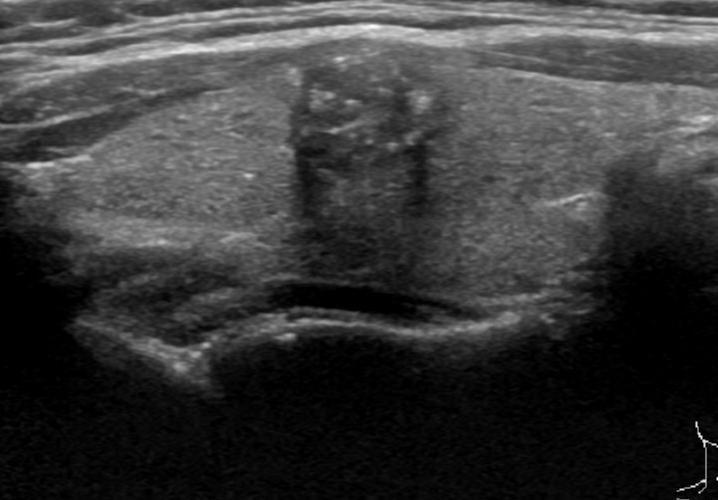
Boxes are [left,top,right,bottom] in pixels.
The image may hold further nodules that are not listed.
Ultrasound of the thyroid gland, two-dimensional grey-scale view.
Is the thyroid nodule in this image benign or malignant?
It was malignant on biopsy.
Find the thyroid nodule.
At [280,43,461,176].